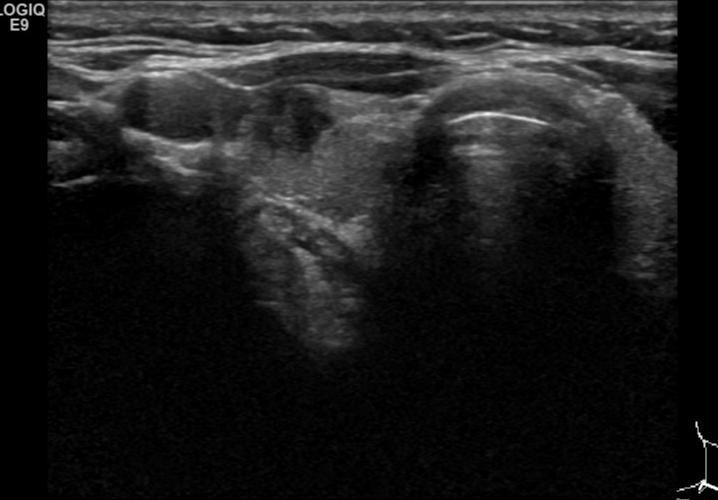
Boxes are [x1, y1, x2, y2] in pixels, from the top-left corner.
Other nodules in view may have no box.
Grey-scale thyroid ultrasound image.
Pathology: malignant
Location: [235, 83, 339, 161]